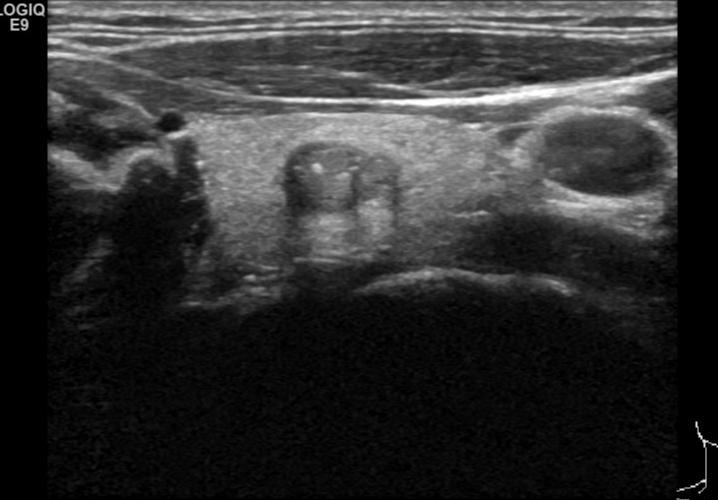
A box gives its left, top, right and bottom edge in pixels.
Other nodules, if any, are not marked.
This is a B-mode ultrasound image of the thyroid gland.
Findings: There is a thyroid nodule at [273, 131, 409, 224].
Pathology: Malignant nodule.